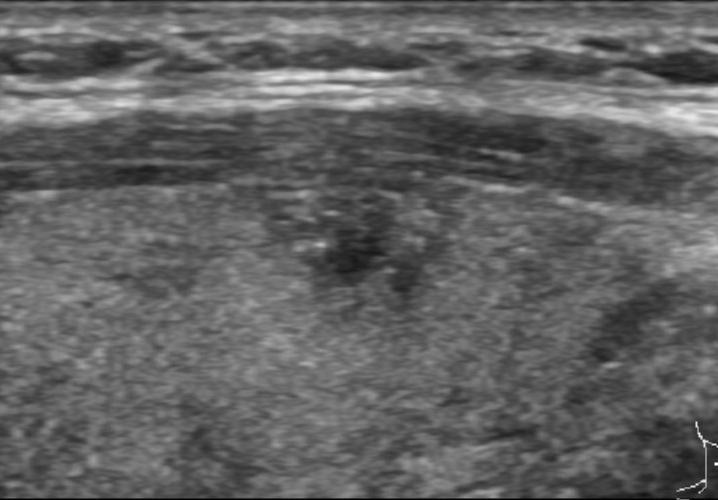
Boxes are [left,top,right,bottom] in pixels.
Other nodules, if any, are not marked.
B-mode ultrasound of the thyroid.
Ultrasound: A nodule lies at [259,172,448,290].
Biopsy: Malignant nodule.